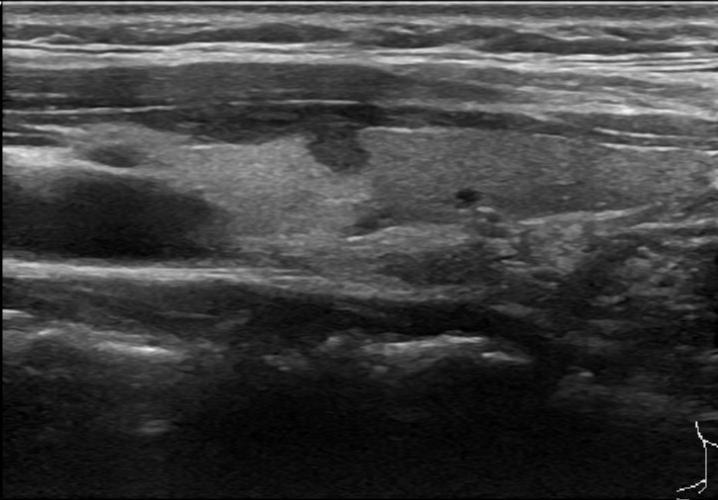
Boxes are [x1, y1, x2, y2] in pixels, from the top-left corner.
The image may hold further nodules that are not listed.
B-mode ultrasound of the thyroid.
The nodule is at [304, 121, 378, 182]. Malignant on biopsy.